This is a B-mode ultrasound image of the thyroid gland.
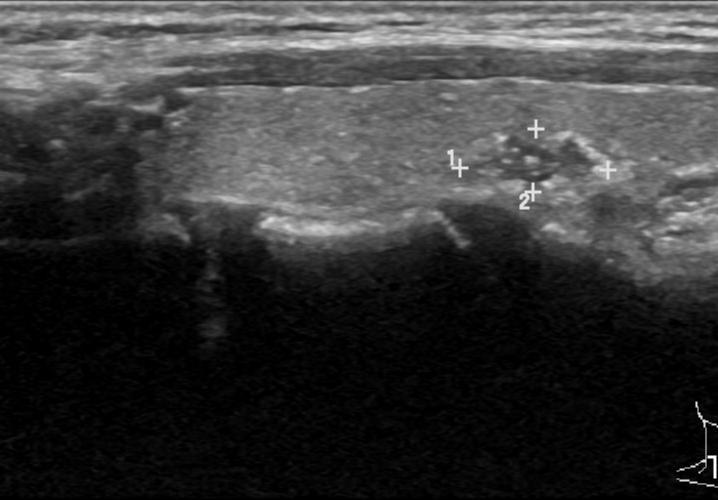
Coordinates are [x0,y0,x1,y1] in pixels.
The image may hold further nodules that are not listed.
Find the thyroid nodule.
At [466,127,601,195].
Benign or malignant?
Biopsy showed a malignant nodule.